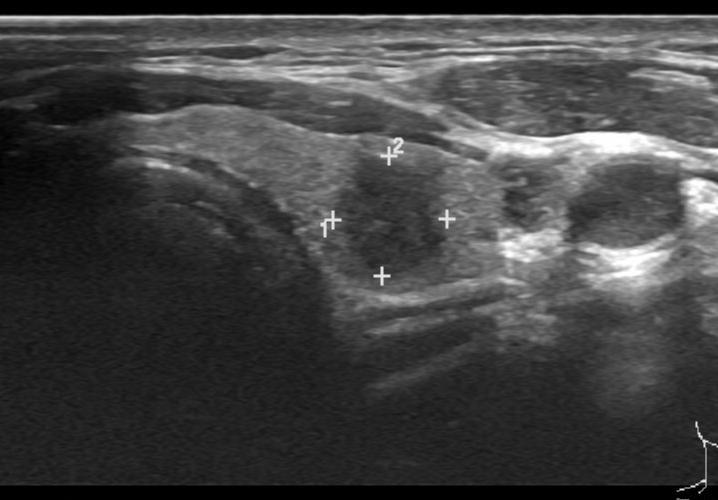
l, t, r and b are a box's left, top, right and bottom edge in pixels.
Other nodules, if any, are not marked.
Thyroid sonogram, B-mode.
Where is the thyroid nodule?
At (l=330, t=151, r=446, b=280).
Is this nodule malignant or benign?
It was malignant on biopsy.